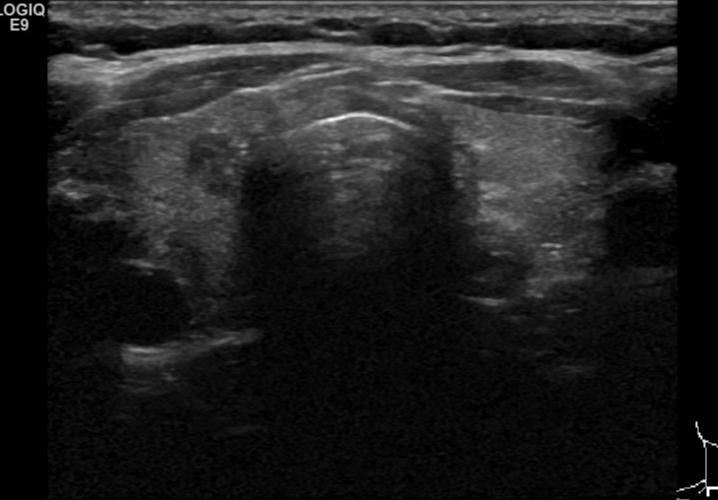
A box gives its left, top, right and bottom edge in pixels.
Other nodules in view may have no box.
Ultrasound of the thyroid gland, two-dimensional grey-scale view.
Biopsy result: malignant
Nodule: [174, 119, 250, 203]